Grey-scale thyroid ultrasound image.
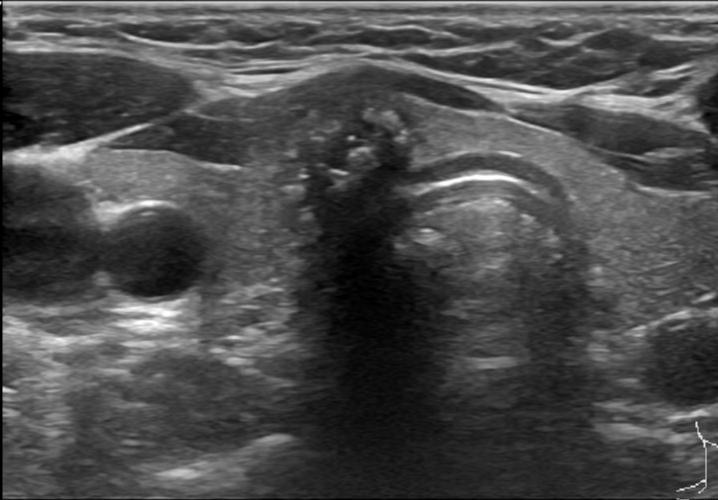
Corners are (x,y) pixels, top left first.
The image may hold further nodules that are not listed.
Thyroid nodule at (268,83) to (420,210). Biopsy result: malignant.